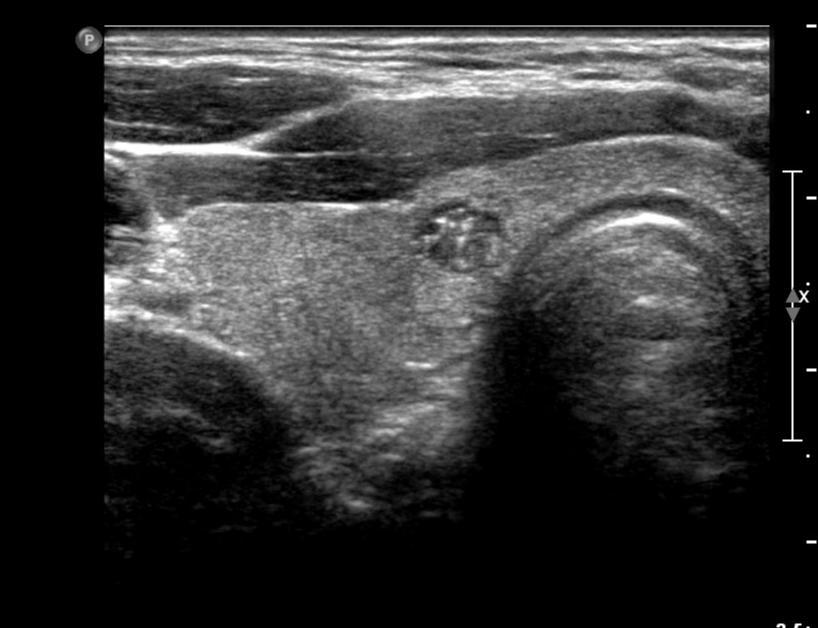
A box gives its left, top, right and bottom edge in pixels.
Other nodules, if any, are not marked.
B-mode thyroid ultrasound.
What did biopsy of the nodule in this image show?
Biopsy showed a malignant nodule.
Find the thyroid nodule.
At [411, 193, 502, 285].